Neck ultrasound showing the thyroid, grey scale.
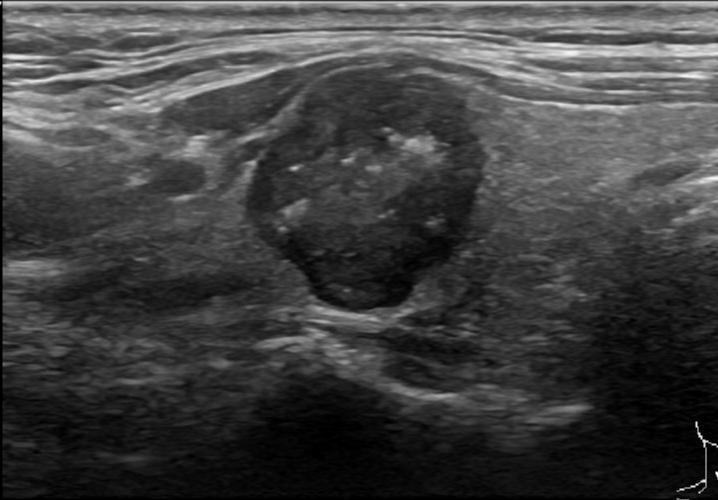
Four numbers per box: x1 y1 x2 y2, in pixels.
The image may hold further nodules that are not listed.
Ultrasound: There is a thyroid nodule at (245 50 502 321).
Biopsy: Malignant.